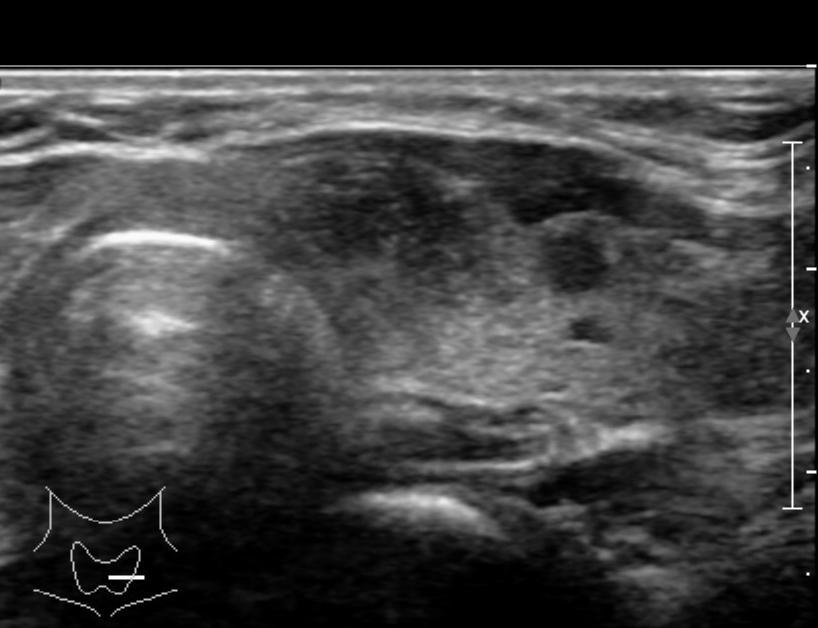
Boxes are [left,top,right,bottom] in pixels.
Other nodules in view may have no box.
This is a B-mode ultrasound image of the thyroid gland.
Biopsy-proven malignant nodule at [260,136,497,311].